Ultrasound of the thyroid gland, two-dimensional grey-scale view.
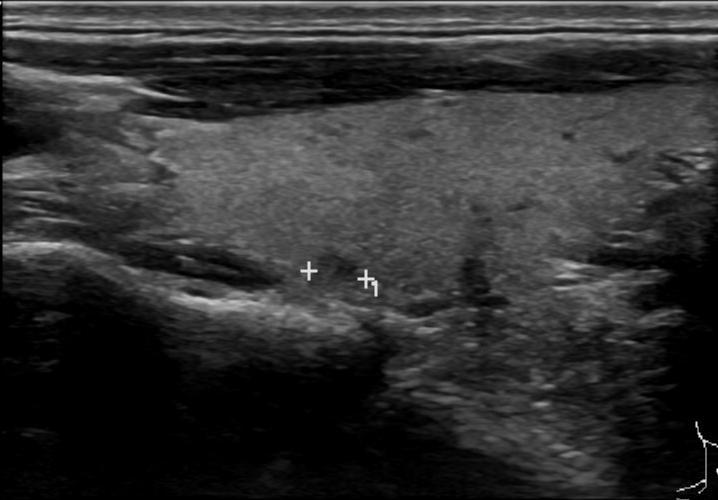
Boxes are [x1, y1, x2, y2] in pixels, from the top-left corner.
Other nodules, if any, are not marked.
{"nodules": [{"box": [309, 236, 355, 293]}], "biopsy": "benign"}